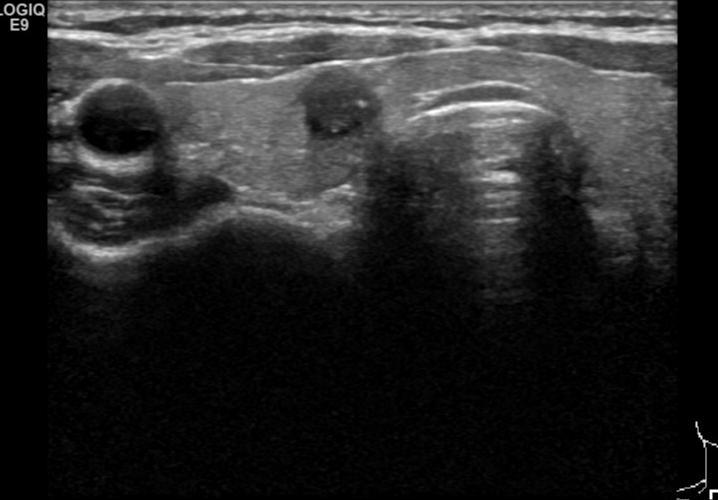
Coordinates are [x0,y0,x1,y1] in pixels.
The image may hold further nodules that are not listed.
B-mode ultrasound of the thyroid.
{"nodules": [{"box": [291,61,393,152]}], "biopsy": "malignant"}